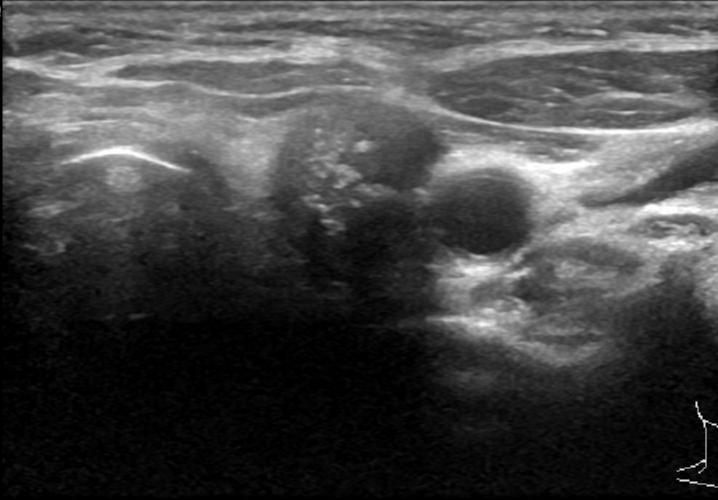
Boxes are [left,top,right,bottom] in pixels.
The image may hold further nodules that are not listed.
B-mode thyroid ultrasound.
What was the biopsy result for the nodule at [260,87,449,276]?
Malignant.